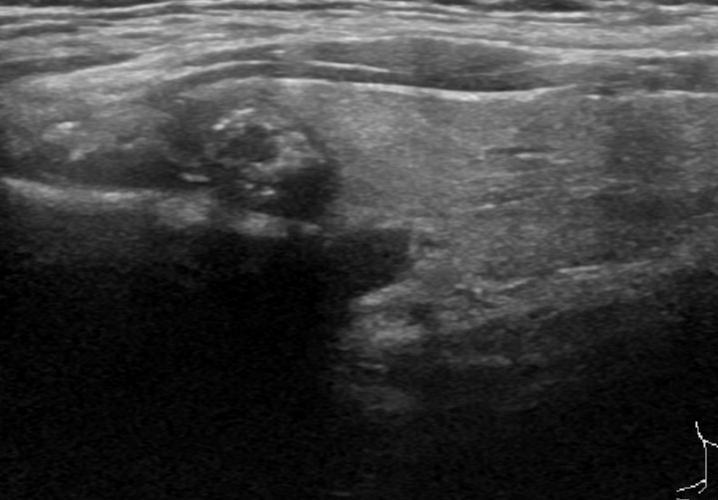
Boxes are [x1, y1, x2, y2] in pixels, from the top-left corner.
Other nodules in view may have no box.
Ultrasound of the thyroid gland, two-dimensional grey-scale view.
FINDINGS
Thyroid nodule at [200, 97, 340, 196].
BIOPSY
Malignant nodule.